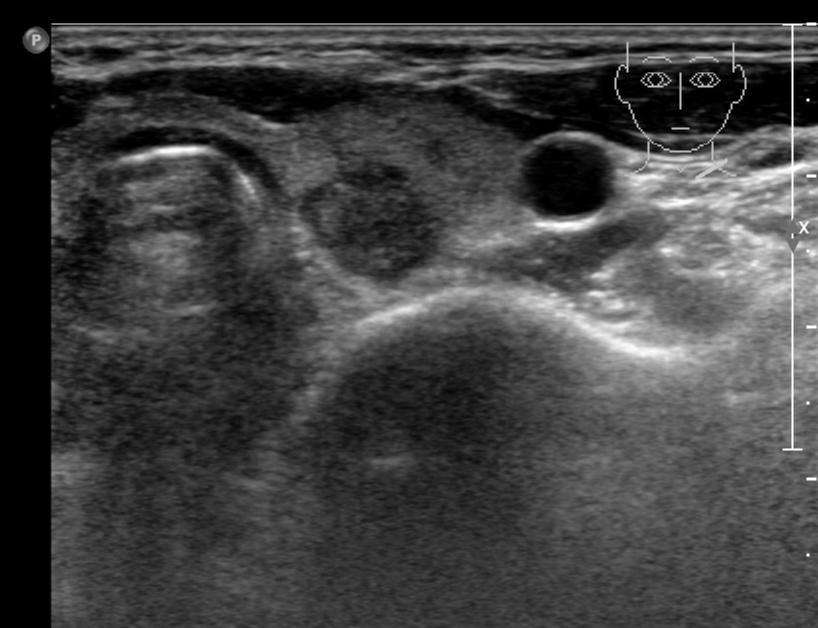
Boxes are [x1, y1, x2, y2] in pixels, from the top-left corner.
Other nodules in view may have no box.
B-mode ultrasound of the thyroid.
nodule box: [294, 159, 449, 291]
biopsy: malignant